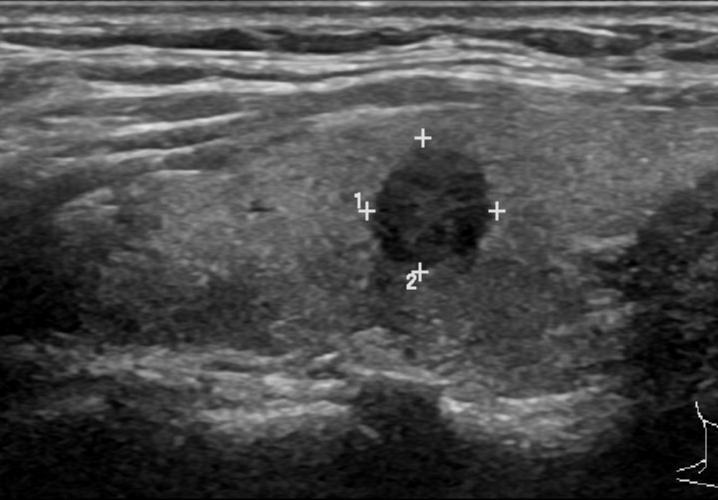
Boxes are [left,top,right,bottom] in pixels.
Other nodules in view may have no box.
B-mode ultrasound of the thyroid.
Malignant nodule (biopsy-confirmed): [368,142,496,276].